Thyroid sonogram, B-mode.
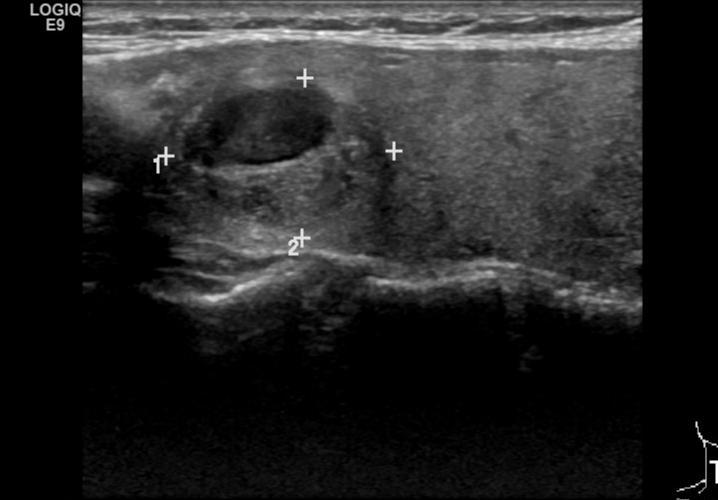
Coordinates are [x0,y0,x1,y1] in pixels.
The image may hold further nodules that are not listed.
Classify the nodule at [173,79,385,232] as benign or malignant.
Malignant on biopsy.